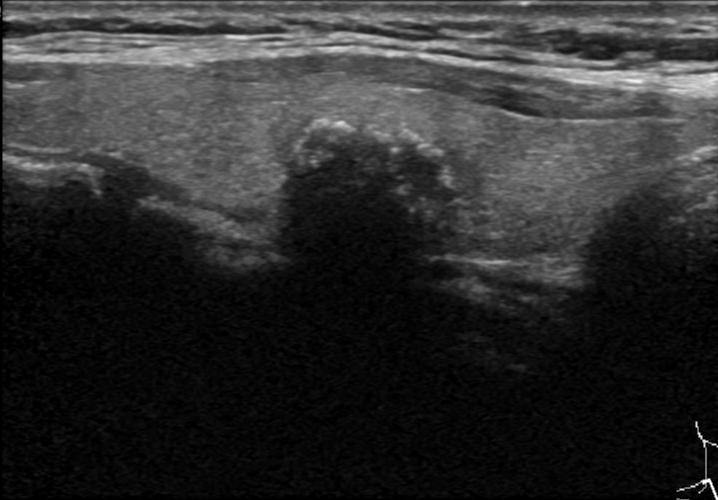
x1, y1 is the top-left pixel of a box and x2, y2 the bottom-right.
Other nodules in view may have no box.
Ultrasound of the thyroid gland, two-dimensional grey-scale view.
Finding: A nodule lies at (x1=275 y1=101 x2=470 y2=247).
Outcome: Malignant nodule.